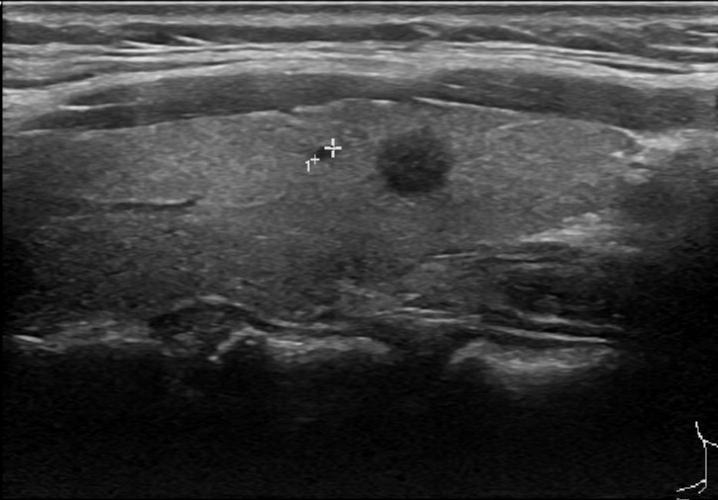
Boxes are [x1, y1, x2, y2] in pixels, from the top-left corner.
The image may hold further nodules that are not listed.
B-mode ultrasound of the thyroid.
Nodule: [365, 122, 462, 204]
Biopsy result: malignant